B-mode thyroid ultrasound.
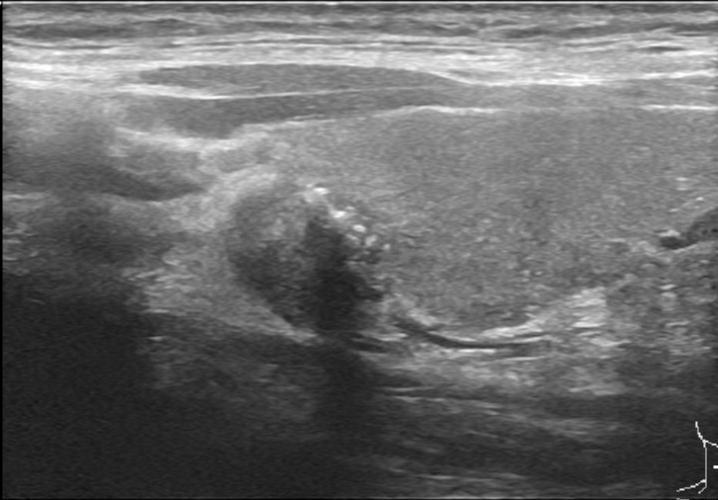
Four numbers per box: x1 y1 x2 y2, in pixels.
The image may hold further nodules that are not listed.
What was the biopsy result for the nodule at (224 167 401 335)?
Malignant on biopsy.